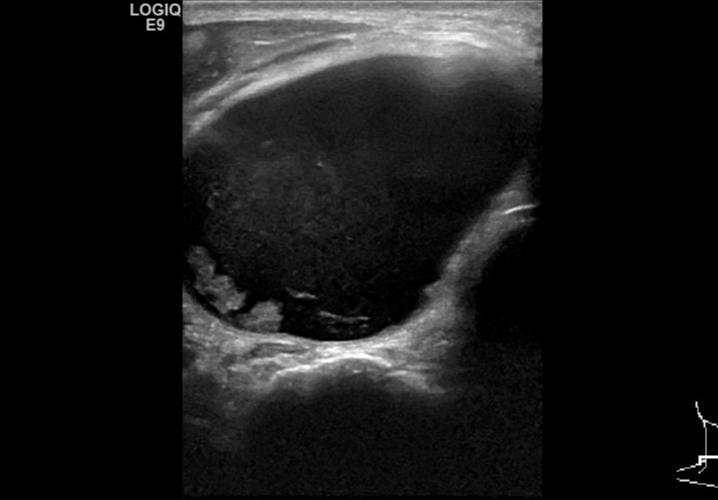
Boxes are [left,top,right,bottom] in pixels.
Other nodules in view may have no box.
This is a B-mode ultrasound image of the thyroid gland.
The nodule is at [185,44,536,363]. Biopsy showed it to be benign.